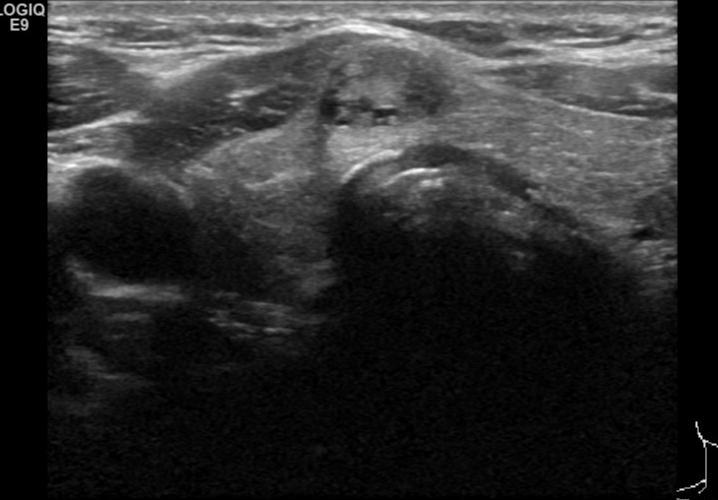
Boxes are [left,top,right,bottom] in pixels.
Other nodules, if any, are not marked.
This is a B-mode ultrasound image of the thyroid gland.
The nodule is at [315,35,458,139]. The biopsy-confirmed diagnosis is benign.